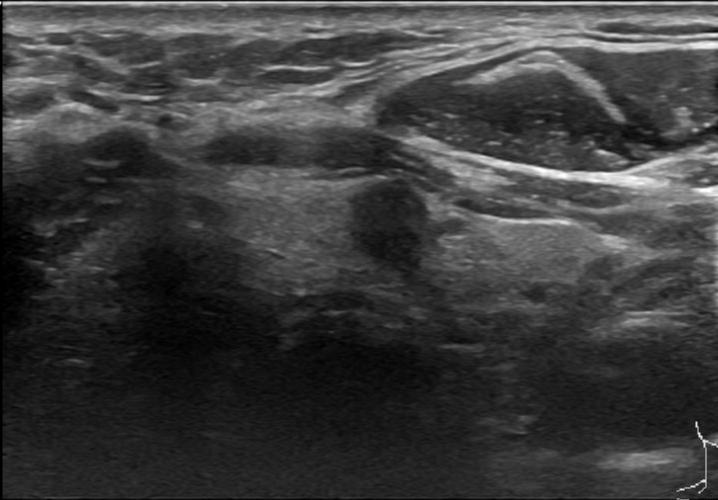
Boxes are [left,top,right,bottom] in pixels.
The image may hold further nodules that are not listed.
B-mode thyroid ultrasound.
Biopsy-proven malignant nodule at [342,167,441,276].